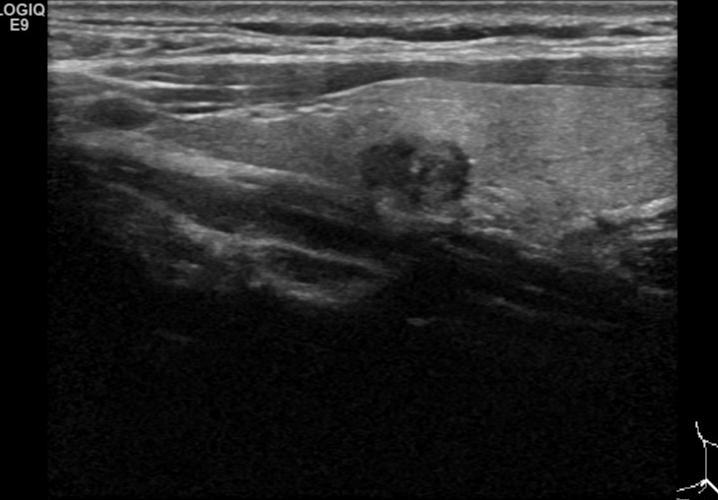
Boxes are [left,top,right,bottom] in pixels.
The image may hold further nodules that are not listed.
This is a B-mode ultrasound image of the thyroid gland.
{"nodules": [{"box": [349,125,480,223]}], "biopsy": "malignant"}